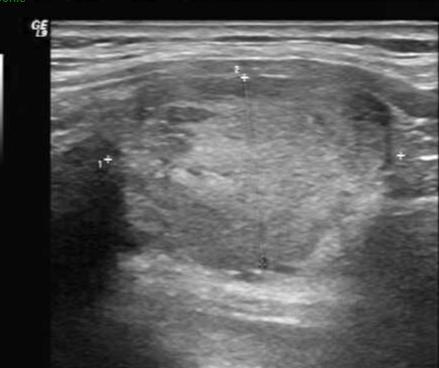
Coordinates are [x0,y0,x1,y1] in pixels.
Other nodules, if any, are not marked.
Ultrasound of the thyroid gland, two-dimensional grey-scale view.
Thyroid nodule at [106,80,403,277]. Biopsy showed it to be benign.